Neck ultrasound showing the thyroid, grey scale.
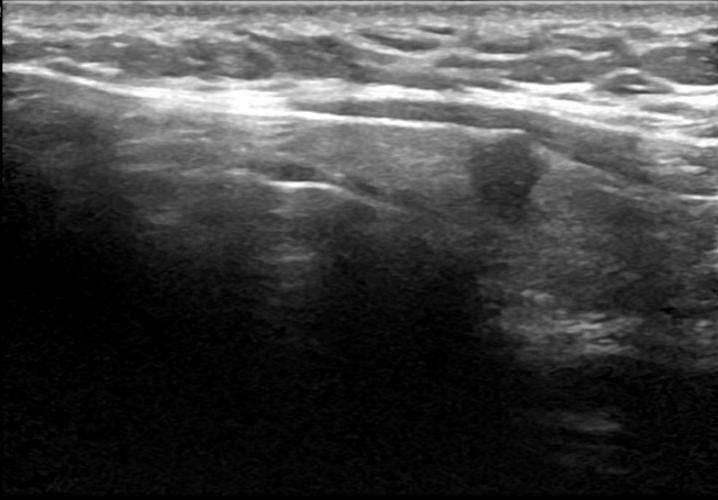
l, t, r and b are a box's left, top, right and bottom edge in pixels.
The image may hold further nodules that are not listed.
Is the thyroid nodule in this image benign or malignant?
Malignant on biopsy.
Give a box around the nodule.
At (l=469, t=123, r=551, b=231).